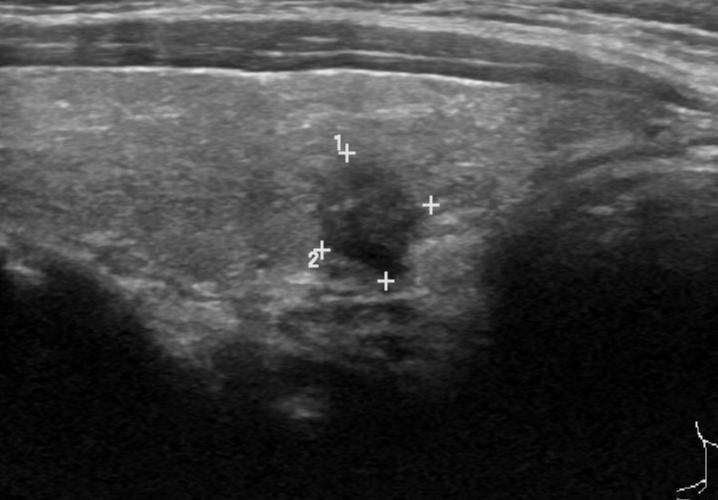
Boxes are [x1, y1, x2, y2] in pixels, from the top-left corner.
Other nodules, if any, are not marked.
Still image from a thyroid ultrasound examination.
Nodule: [315, 159, 426, 274]
Biopsy result: malignant